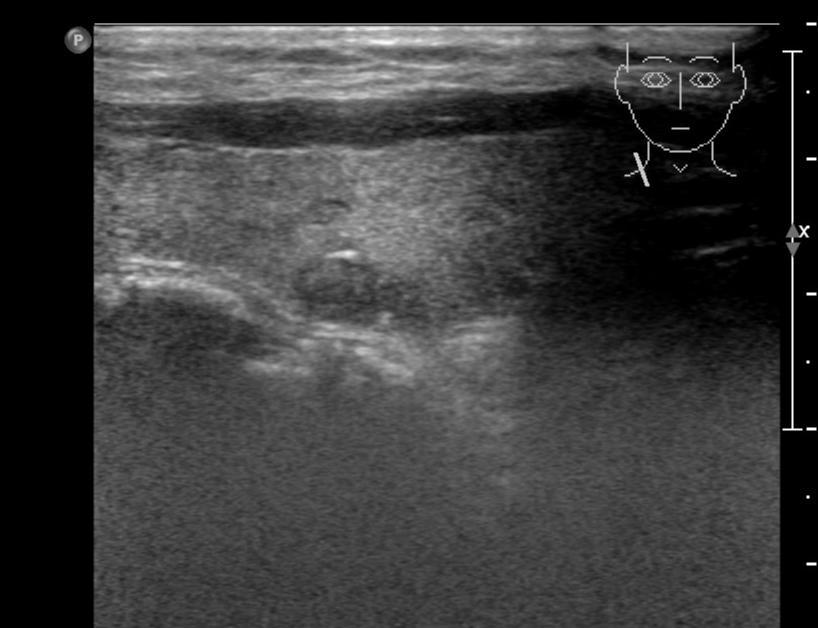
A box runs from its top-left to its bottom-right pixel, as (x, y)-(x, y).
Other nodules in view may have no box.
Thyroid sonogram, B-mode.
Thyroid nodule at (284, 234)-(429, 336). Biopsy showed it to be malignant.